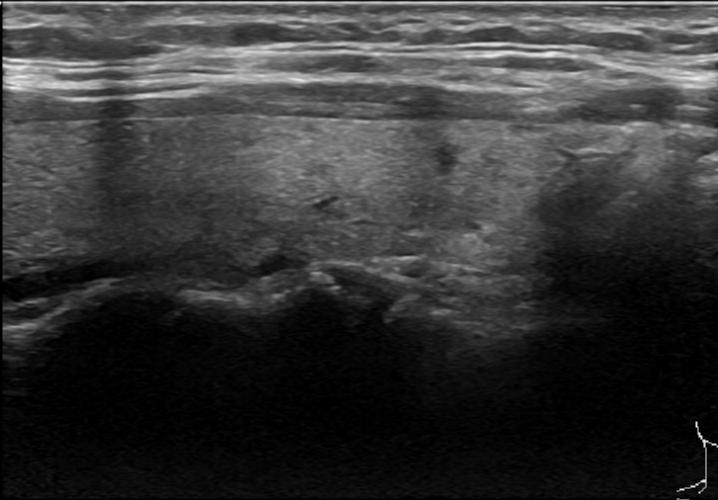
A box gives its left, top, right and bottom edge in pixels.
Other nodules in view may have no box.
B-mode ultrasound of the thyroid.
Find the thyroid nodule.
[429, 135, 468, 190]
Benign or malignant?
It was benign on biopsy.